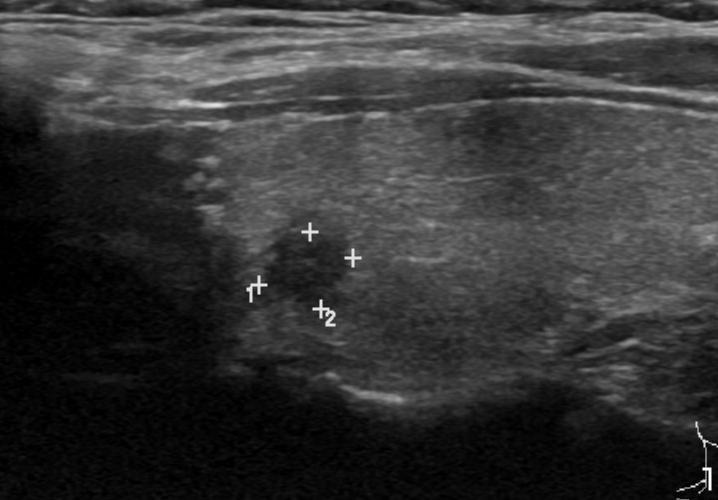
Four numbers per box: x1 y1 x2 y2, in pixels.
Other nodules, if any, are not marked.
This is a B-mode ultrasound image of the thyroid gland.
Malignant nodule (biopsy-confirmed): (259 227 346 311).